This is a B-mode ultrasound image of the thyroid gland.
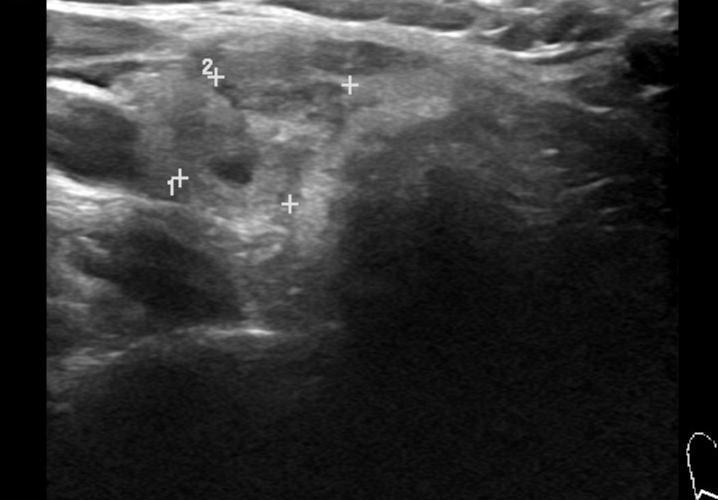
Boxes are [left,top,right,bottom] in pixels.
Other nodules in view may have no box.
Ultrasound: The nodule is at [168,74,350,198]. It spans about a quarter of the image width.
Biopsy: Benign nodule.